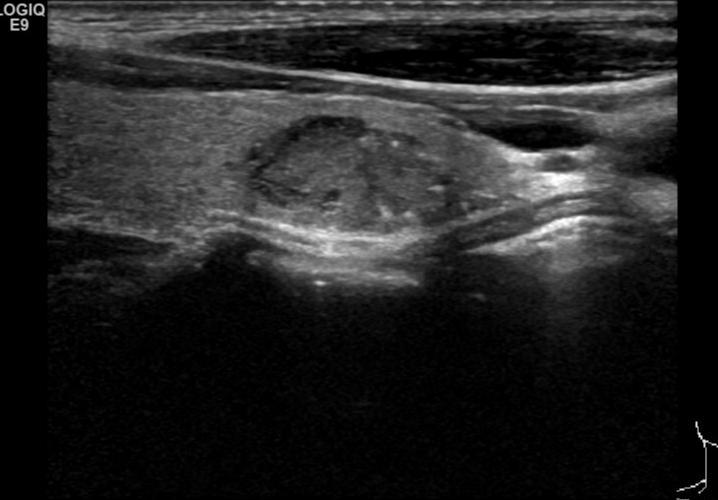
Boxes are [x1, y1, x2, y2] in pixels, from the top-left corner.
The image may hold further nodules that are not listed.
Thyroid sonogram, B-mode.
Ultrasound: The nodule is at [234, 106, 480, 237]. It spans about a third of the image width.
Biopsy: Malignant.